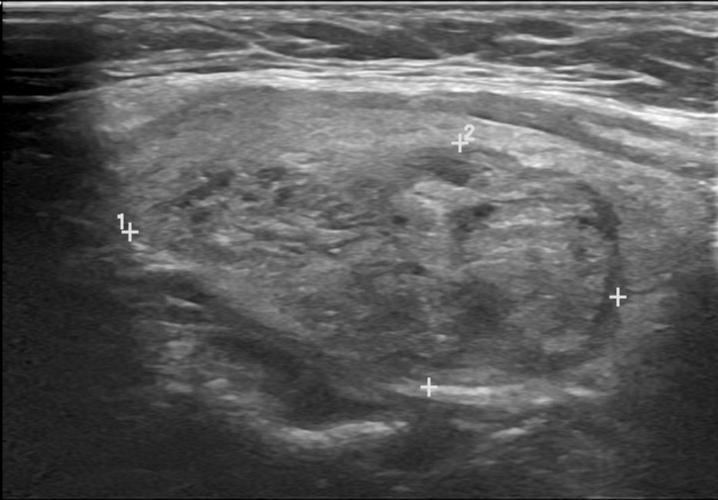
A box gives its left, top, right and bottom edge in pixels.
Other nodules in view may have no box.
Grey-scale thyroid ultrasound image.
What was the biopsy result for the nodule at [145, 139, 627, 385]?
It was benign on biopsy.